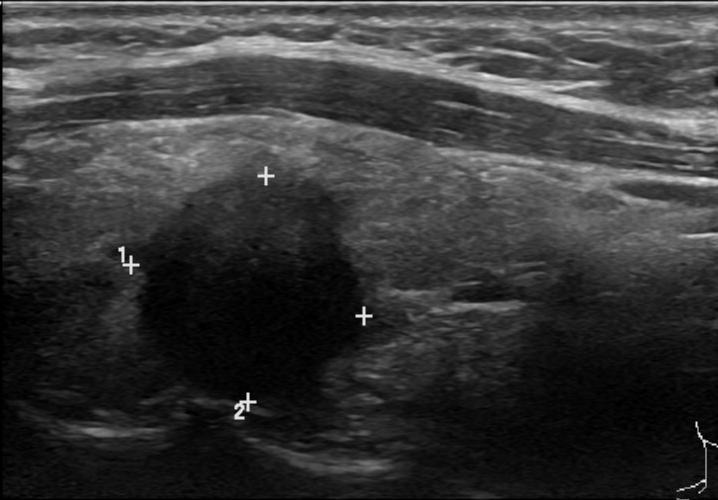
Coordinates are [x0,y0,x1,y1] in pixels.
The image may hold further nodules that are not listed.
B-mode ultrasound of the thyroid.
{"nodules": [{"box": [129,170,362,402]}], "biopsy": "malignant"}